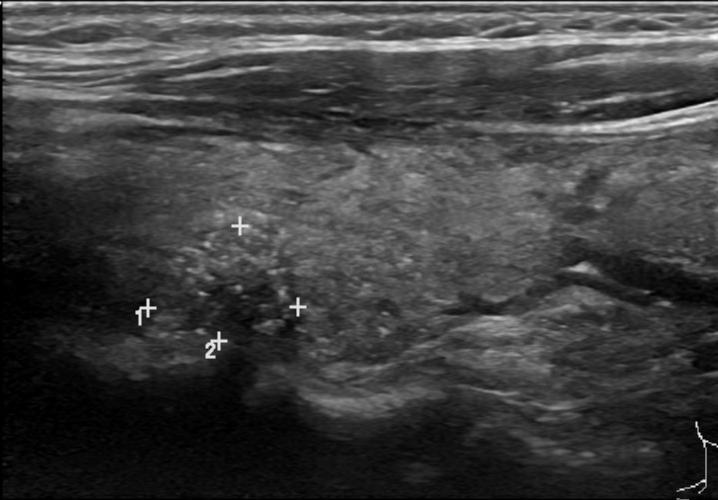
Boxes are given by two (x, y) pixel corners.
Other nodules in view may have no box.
B-mode thyroid ultrasound.
Thyroid nodule at (156, 229)-(286, 338). Its width is about a sixth of the image's. Biopsy confirmed a malignant nodule.